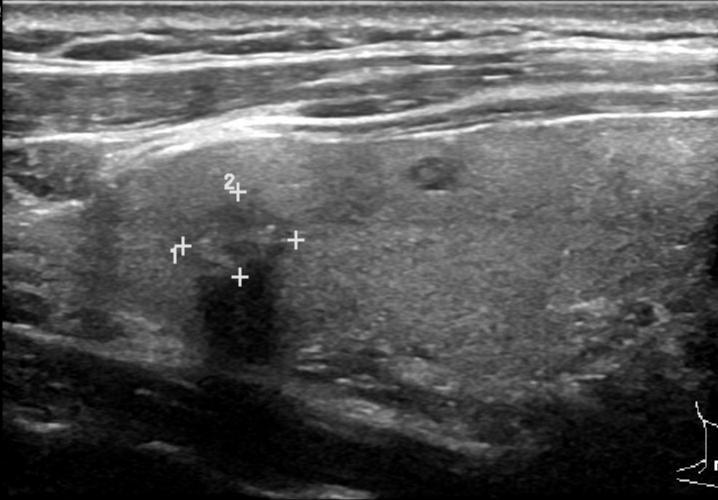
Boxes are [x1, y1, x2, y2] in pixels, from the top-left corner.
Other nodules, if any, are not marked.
B-mode thyroid ultrasound.
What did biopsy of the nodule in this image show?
Malignant on biopsy.
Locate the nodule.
[185, 194, 287, 278]